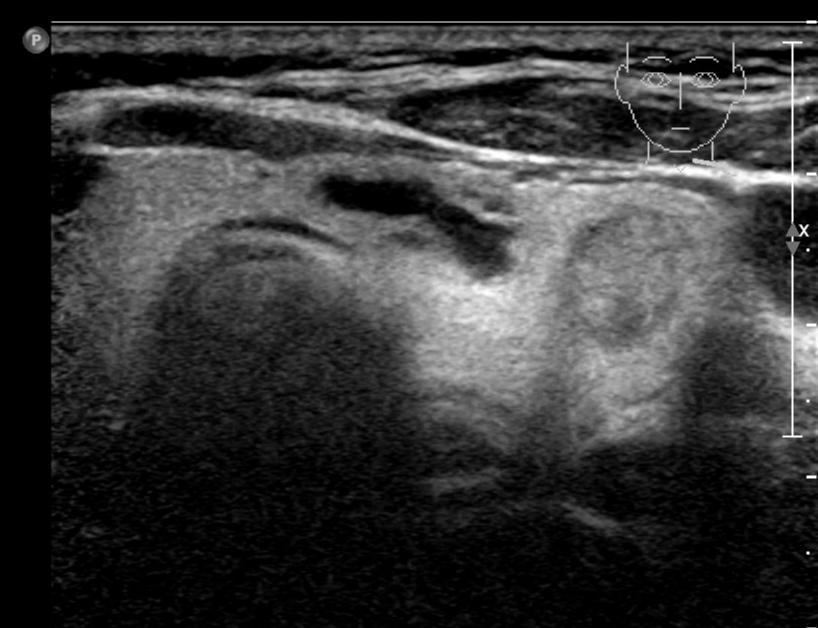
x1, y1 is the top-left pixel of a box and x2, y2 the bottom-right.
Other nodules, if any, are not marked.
Ultrasound of the thyroid gland, two-dimensional grey-scale view.
Pathology: benign
Location: (x1=300 y1=151 x2=528 y2=284)